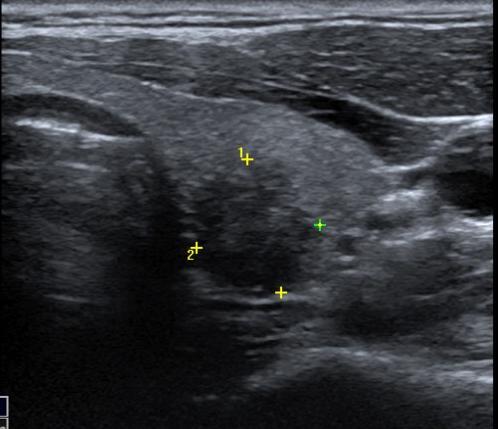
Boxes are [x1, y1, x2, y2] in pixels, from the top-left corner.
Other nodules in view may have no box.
B-mode ultrasound of the thyroid.
At [195, 155, 309, 284] there is a thyroid nodule that proved malignant on biopsy. Its width is about a quarter of the image's.